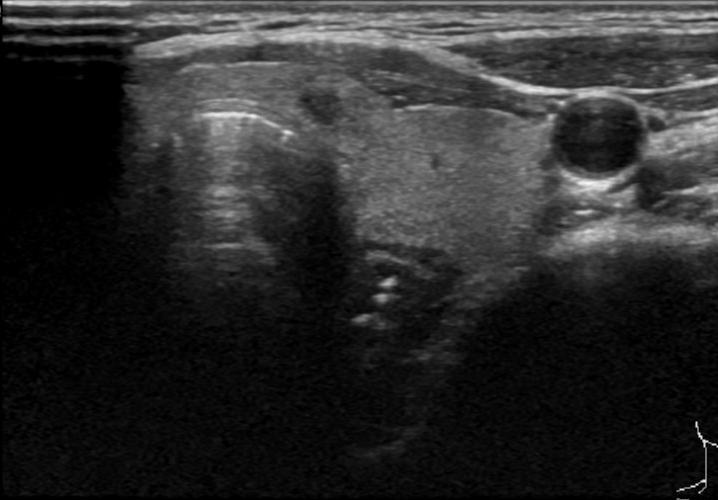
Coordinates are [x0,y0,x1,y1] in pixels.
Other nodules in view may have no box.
Ultrasound of the thyroid gland, two-dimensional grey-scale view.
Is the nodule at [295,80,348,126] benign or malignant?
Malignant.